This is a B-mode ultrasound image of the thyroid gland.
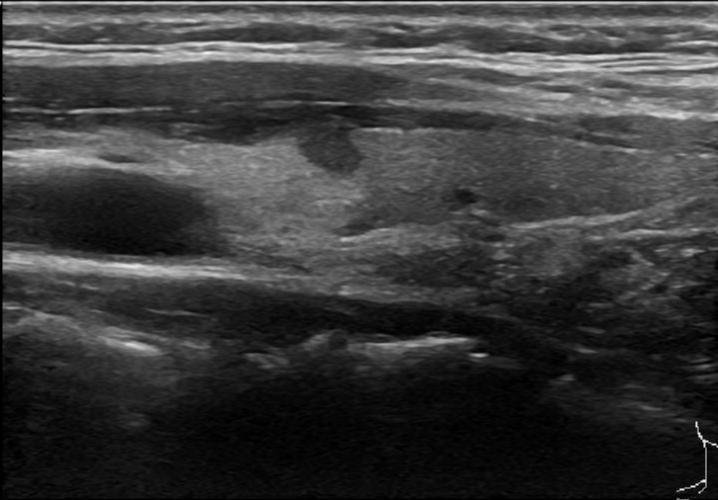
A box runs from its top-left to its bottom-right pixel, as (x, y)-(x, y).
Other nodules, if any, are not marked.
A malignant thyroid nodule, confirmed by biopsy, at (292, 117)-(370, 176). Its width is about a tenth of the image's.